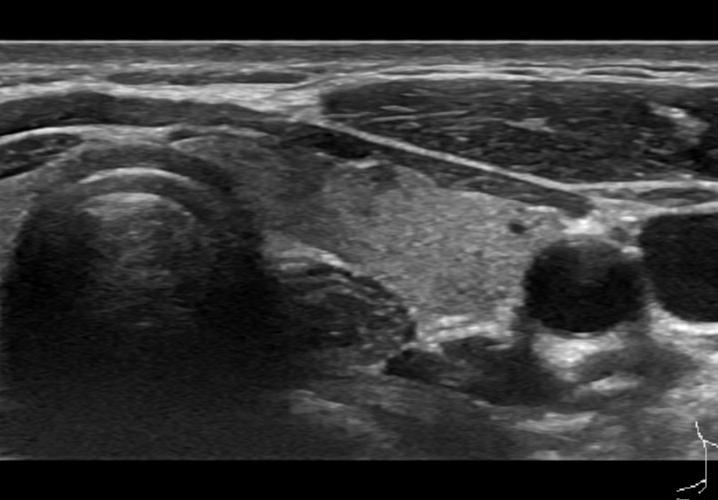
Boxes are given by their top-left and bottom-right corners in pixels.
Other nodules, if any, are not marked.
This is a B-mode ultrasound image of the thyroid gland.
A malignant thyroid nodule, confirmed by biopsy, at (363,152) to (407,196).